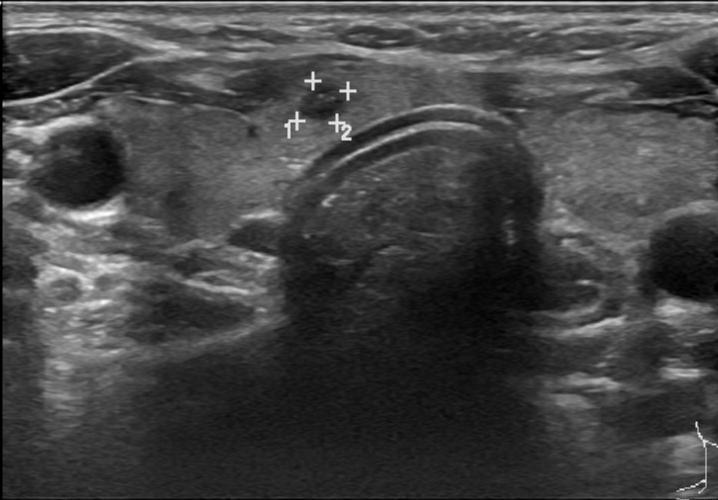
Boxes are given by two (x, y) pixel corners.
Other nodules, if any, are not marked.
Neck ultrasound showing the thyroid, grey scale.
There is a thyroid nodule at (292, 81)-(350, 130). Biopsy result: malignant.